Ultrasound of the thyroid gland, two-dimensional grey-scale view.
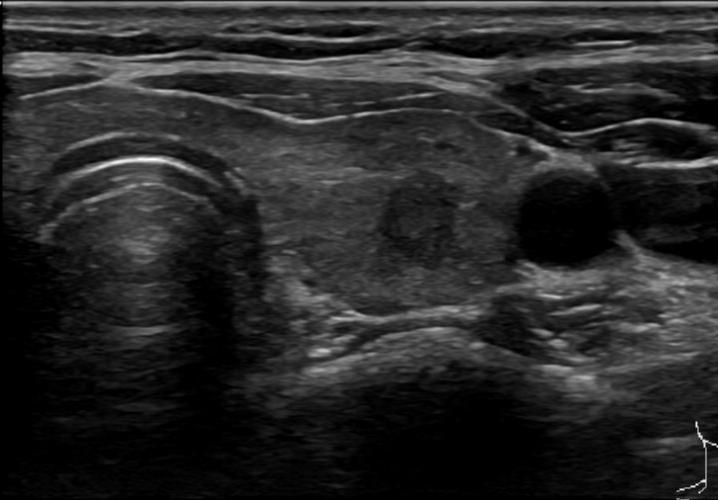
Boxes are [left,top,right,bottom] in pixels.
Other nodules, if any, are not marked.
{"nodules": [{"box": [373,150,467,287]}], "biopsy": "malignant"}